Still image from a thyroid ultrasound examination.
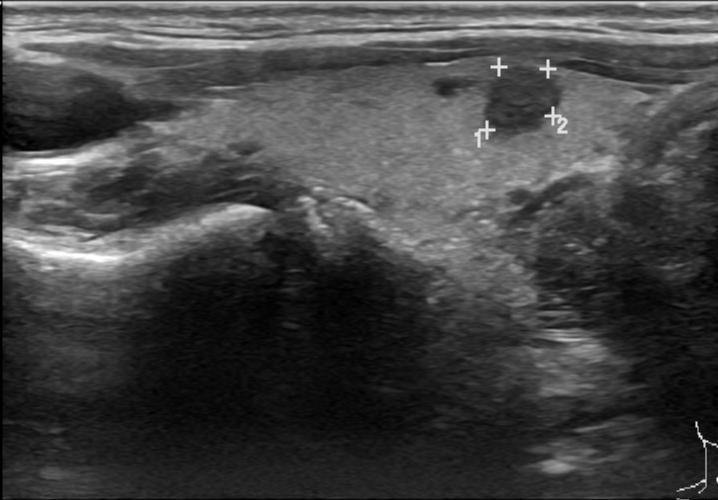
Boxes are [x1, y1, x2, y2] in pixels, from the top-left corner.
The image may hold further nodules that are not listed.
{"nodules": [{"box": [476, 69, 565, 137]}], "biopsy": "malignant"}